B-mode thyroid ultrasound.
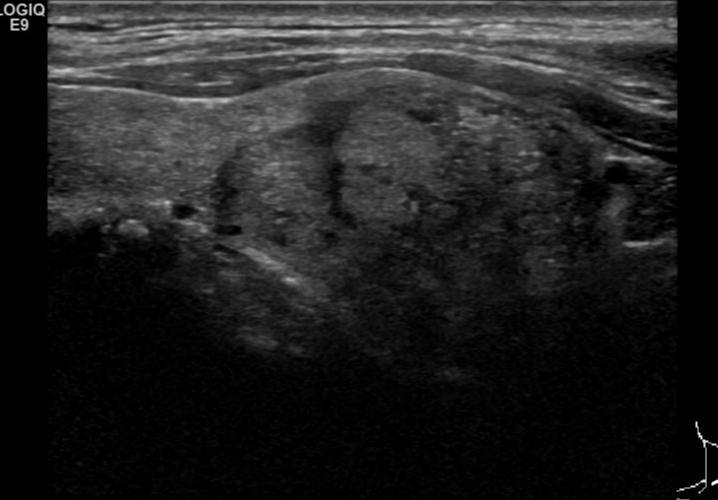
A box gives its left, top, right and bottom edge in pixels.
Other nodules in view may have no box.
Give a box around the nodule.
The nodule is at [186, 72, 613, 306].
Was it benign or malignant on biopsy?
Benign.